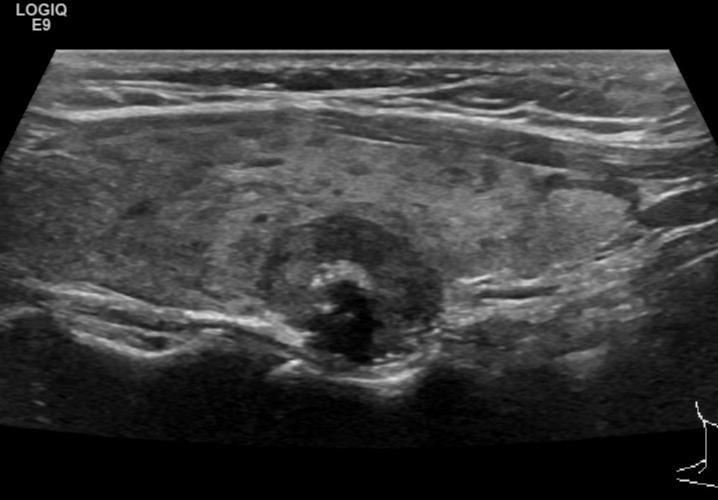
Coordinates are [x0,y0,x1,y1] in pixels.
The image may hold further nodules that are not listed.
Neck ultrasound showing the thyroid, grey scale.
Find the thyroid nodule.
The nodule is at [257,208,448,361].
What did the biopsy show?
Malignant.